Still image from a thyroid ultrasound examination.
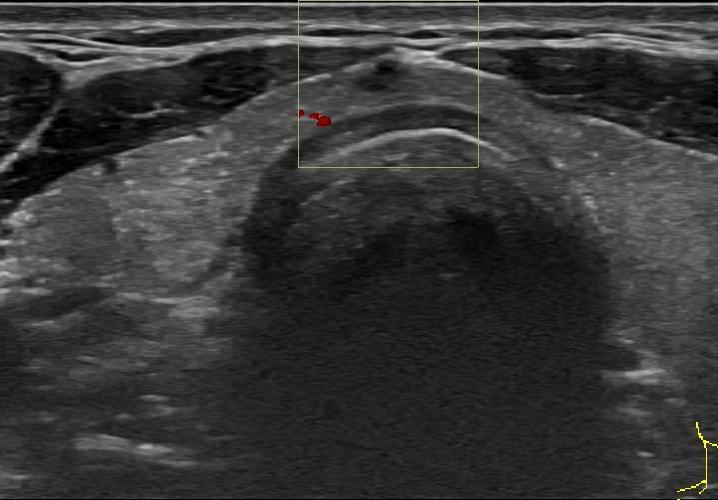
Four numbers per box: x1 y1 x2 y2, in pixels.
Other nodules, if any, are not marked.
Biopsy-proven benign nodule at (349 55 412 105).